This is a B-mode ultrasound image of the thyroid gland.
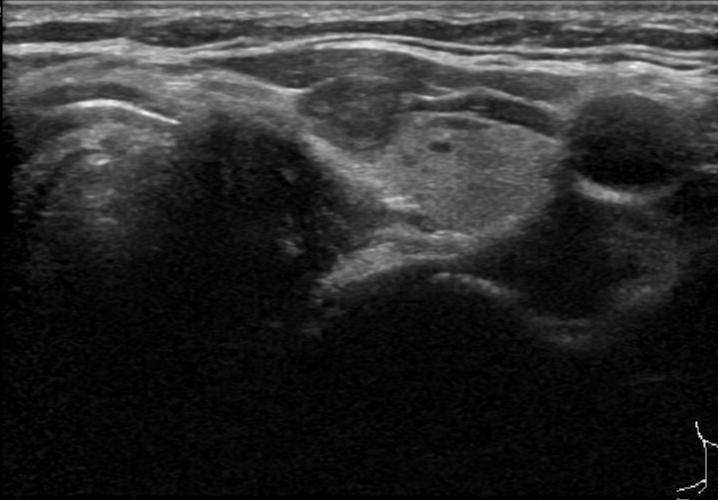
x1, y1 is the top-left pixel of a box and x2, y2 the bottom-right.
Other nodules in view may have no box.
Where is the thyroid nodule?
At (x1=291 y1=70 x2=418 y2=174).
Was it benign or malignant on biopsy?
Malignant on biopsy.